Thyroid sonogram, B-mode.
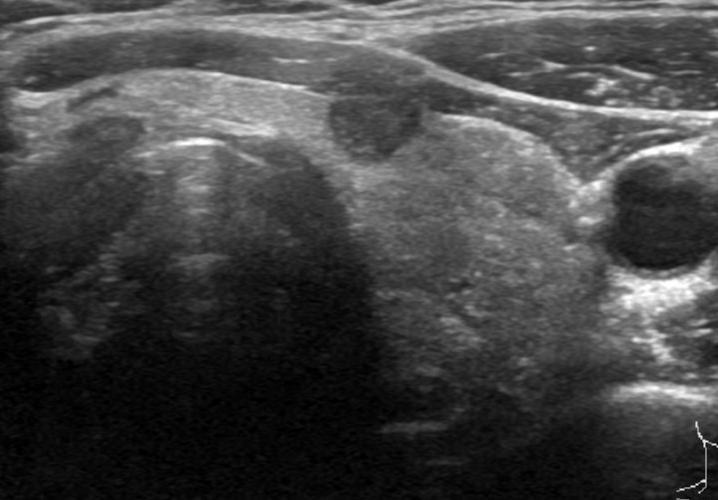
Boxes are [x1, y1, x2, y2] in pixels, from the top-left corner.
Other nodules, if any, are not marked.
Biopsy-proven malignant nodule at [319, 81, 423, 165].